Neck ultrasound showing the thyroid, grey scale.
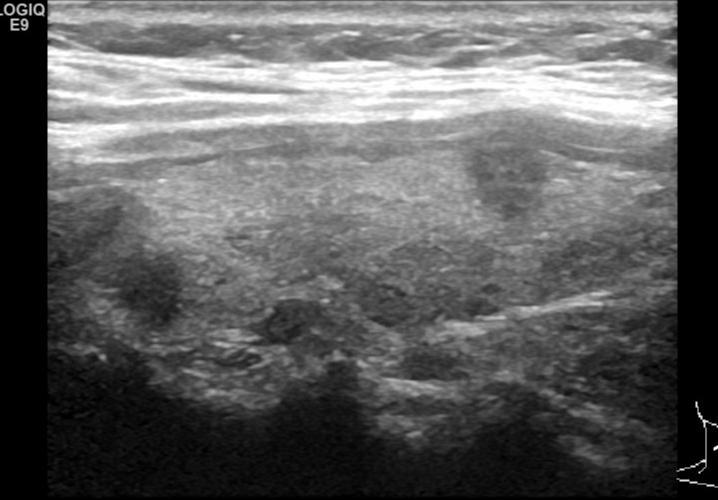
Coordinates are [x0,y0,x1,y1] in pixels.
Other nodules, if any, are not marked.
At [457,122,569,217] there is a thyroid nodule that proved malignant on biopsy.